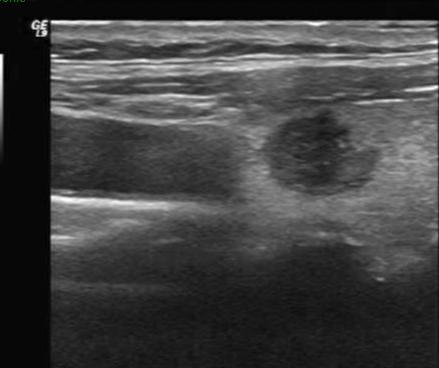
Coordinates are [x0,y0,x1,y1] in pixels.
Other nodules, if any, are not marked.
B-mode thyroid ultrasound.
FINDINGS
A thyroid nodule is seen at [250,98,401,204].
BIOPSY
Malignant.